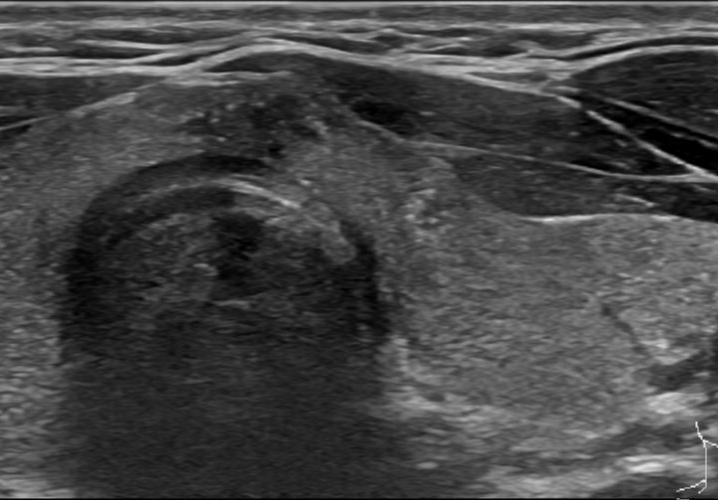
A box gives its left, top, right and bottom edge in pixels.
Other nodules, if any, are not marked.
Ultrasound of the thyroid gland, two-dimensional grey-scale view.
Ultrasound: A thyroid nodule is seen at [171, 75, 323, 172]. Its width is about a fifth of the image's.
Biopsy: Malignant nodule.